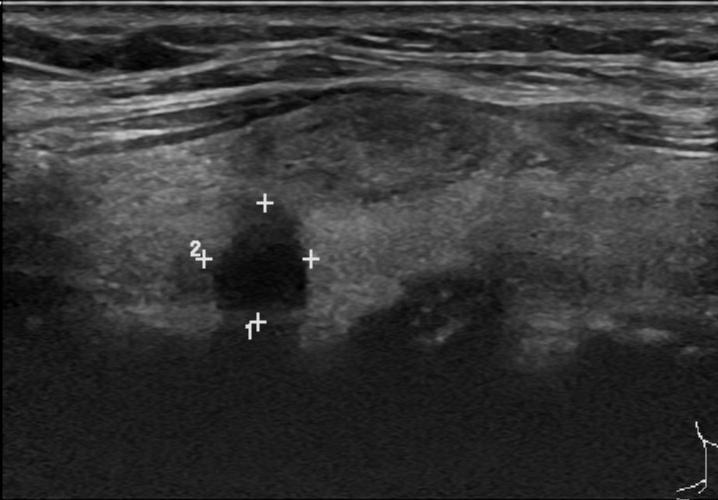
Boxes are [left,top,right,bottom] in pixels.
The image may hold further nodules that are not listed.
Ultrasound of the thyroid gland, two-dimensional grey-scale view.
nodule box: [207,199,315,316]
biopsy: malignant